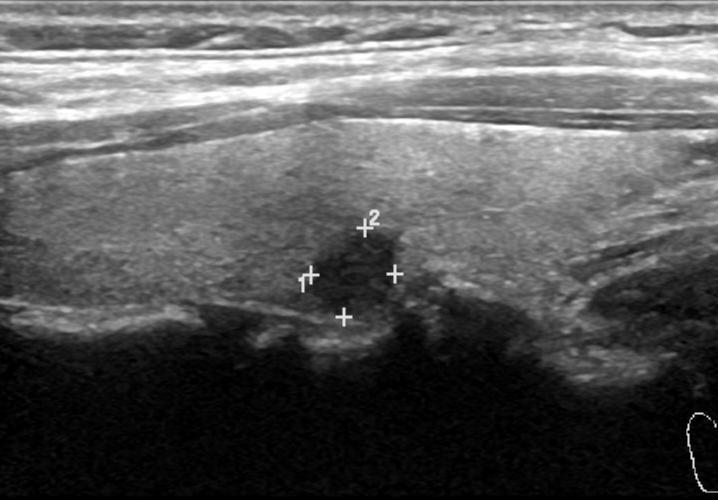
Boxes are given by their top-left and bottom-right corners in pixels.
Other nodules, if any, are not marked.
Grey-scale thyroid ultrasound image.
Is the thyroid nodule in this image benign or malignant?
Biopsy showed a malignant nodule.
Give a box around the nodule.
At (308,223) to (394,311).